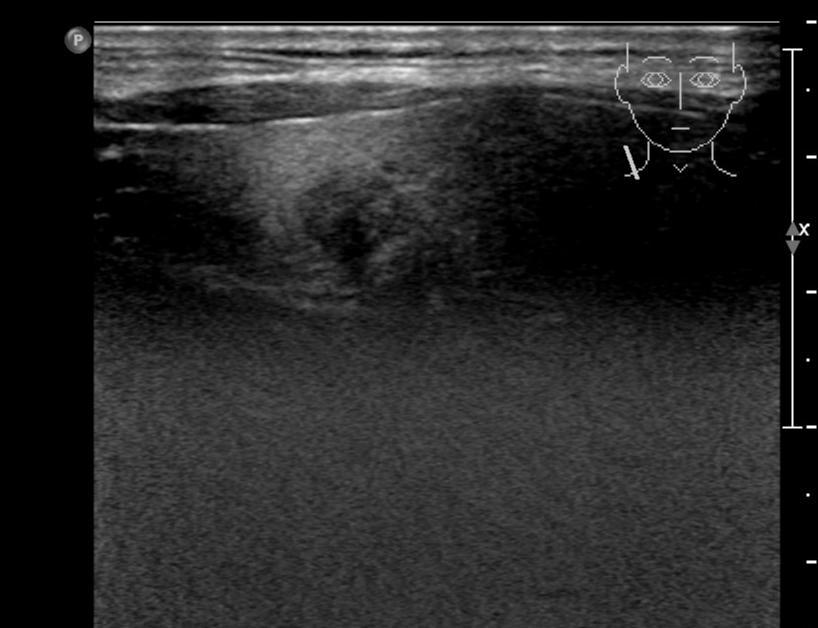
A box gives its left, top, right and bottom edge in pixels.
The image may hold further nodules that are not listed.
Thyroid sonogram, B-mode.
{"nodules": [{"box": [283, 164, 424, 264]}], "biopsy": "malignant"}